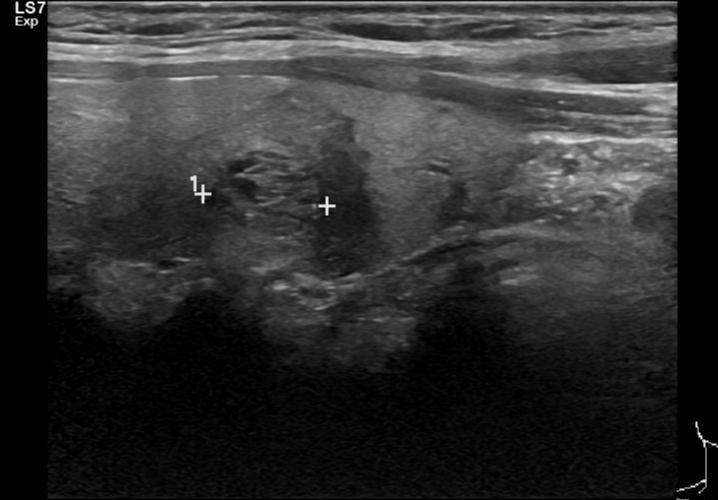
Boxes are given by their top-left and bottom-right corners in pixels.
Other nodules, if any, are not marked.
This is a B-mode ultrasound image of the thyroid gland.
Ultrasound: The nodule is at (207,139) to (321,248).
Biopsy: Benign nodule.